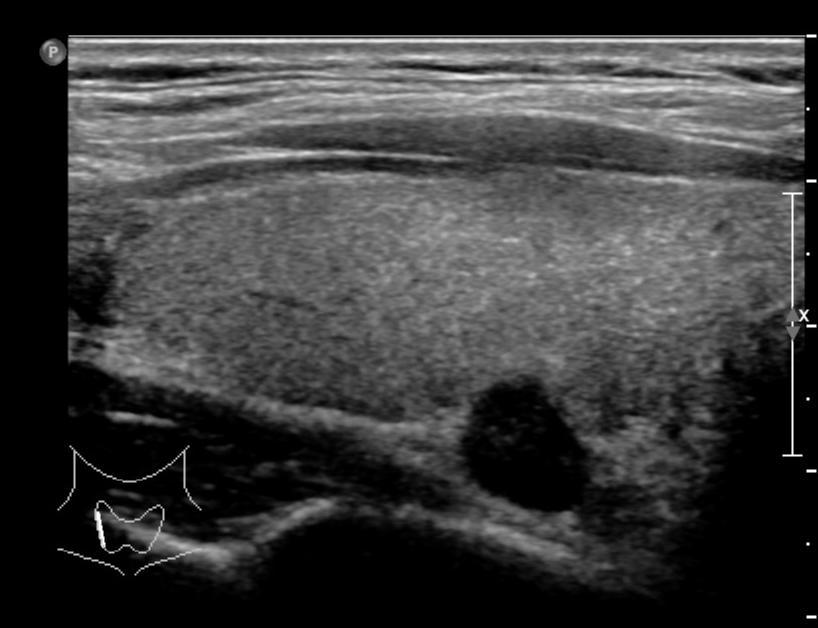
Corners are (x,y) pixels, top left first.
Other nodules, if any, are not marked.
Ultrasound of the thyroid gland, two-dimensional grey-scale view.
FINDINGS
A thyroid nodule occupies (442,362) to (605,526).
BIOPSY
Benign nodule.